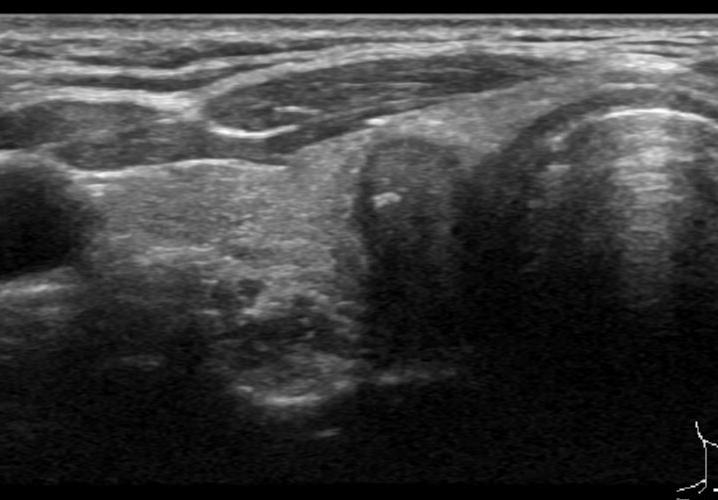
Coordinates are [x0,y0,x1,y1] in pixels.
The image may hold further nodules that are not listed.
This is a B-mode ultrasound image of the thyroid gland.
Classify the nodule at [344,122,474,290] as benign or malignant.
Biopsy showed a malignant nodule.